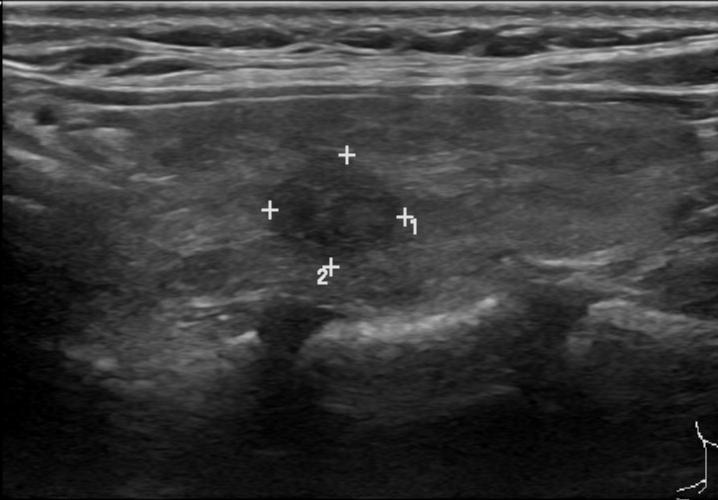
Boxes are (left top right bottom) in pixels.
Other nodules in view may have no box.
Neck ultrasound showing the thyroid, grey scale.
A thyroid nodule occupies (269 149 403 268). It spans about a fifth of the image width. Biopsy result: malignant.